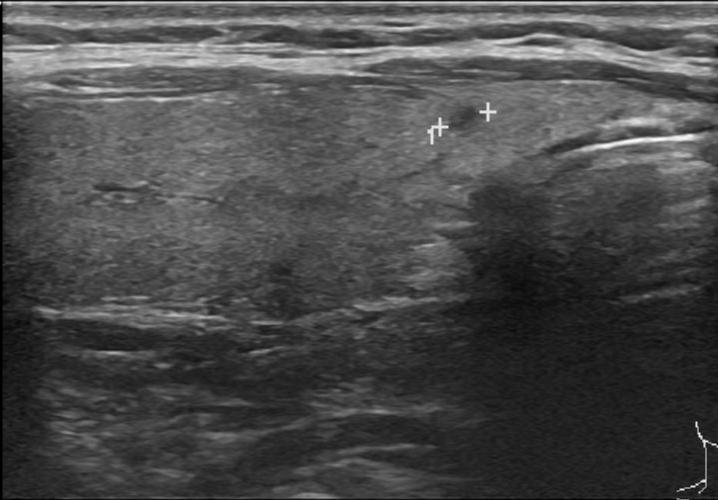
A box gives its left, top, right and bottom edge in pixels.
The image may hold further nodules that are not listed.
Still image from a thyroid ultrasound examination.
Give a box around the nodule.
The nodule is at [444, 98, 484, 142].
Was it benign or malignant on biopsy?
It was benign on biopsy.